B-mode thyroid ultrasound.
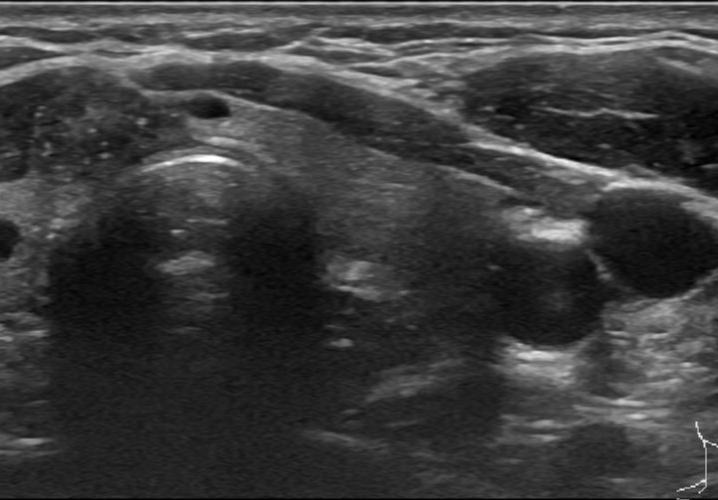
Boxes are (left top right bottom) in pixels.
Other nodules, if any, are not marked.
Nodule: (19 71 187 173)
Biopsy result: malignant